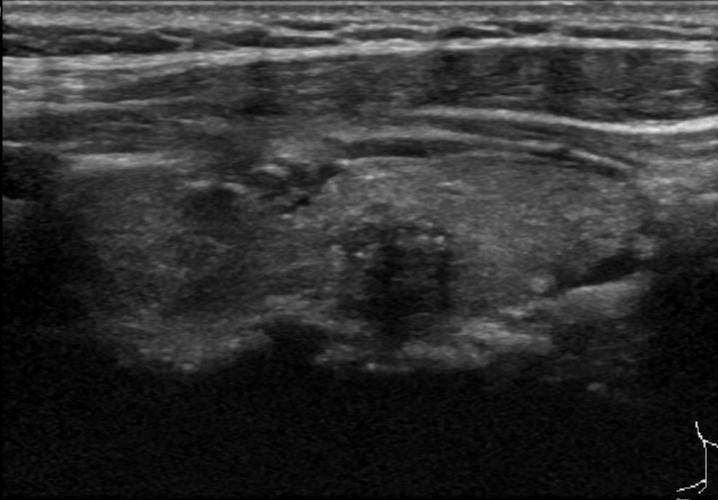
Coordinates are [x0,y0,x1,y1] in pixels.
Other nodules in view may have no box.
B-mode ultrasound of the thyroid.
Nodule: [325,200,460,290]
Biopsy result: malignant